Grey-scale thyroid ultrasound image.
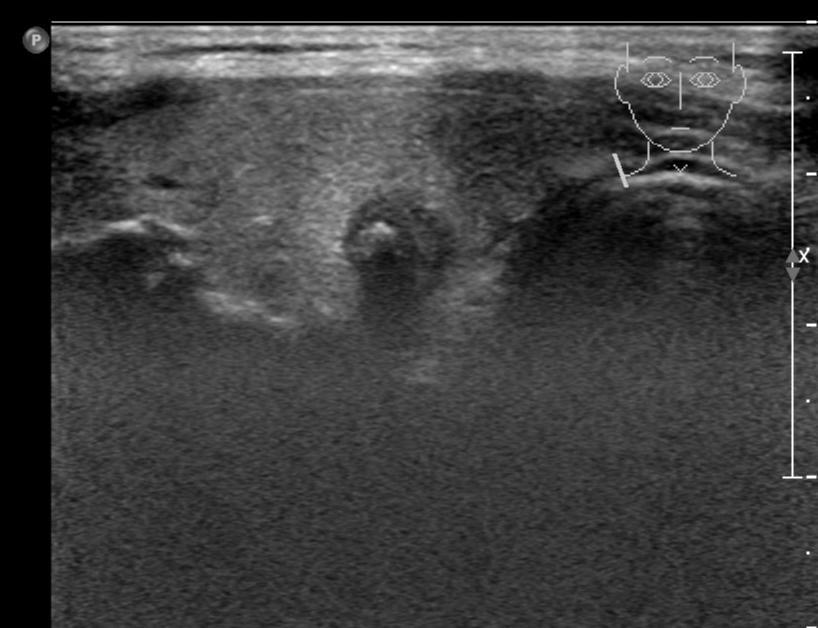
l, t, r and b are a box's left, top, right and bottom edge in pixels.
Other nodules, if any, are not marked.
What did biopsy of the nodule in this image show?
Malignant on biopsy.
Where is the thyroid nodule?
At (l=327, t=180, r=457, b=328).